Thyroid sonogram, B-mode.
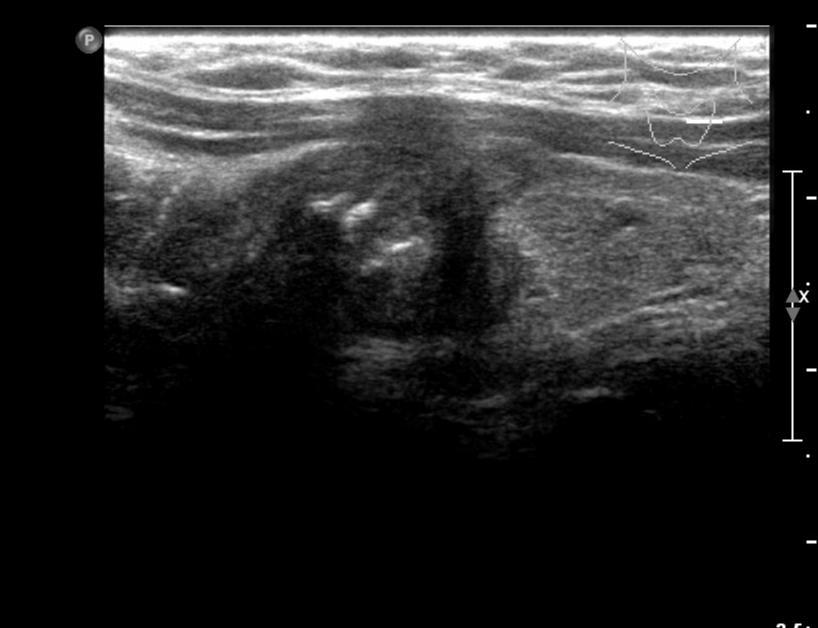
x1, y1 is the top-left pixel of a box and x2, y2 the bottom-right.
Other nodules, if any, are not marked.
A nodule lies at (x1=242 y1=144 x2=520 y2=355). It spans about a third of the image width. Biopsy showed it to be malignant.